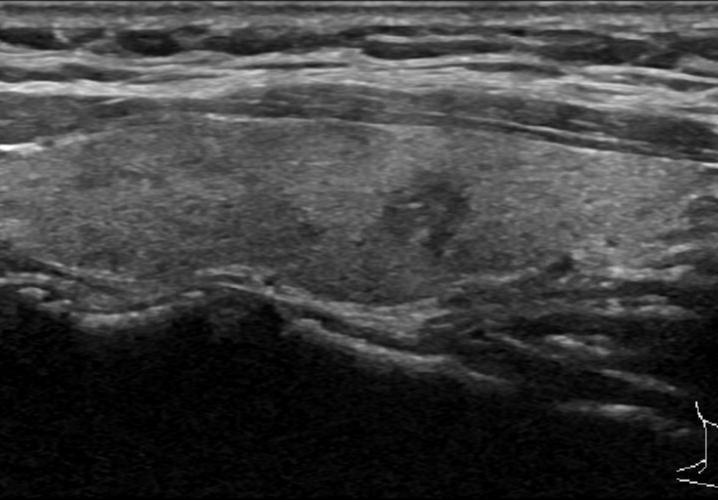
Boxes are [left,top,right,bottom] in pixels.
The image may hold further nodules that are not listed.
This is a B-mode ultrasound image of the thyroid gland.
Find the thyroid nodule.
At [373,163,480,263].
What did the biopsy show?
It was malignant on biopsy.